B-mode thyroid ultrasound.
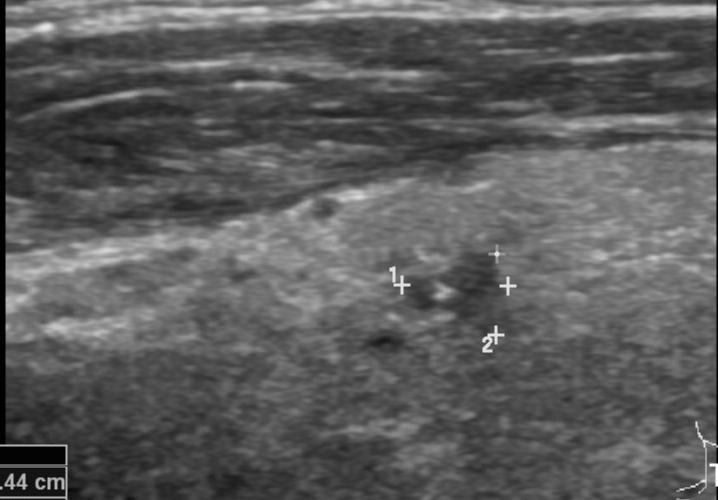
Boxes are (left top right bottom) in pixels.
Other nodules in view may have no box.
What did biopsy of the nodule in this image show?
Biopsy showed a malignant nodule.
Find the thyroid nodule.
(408 251 496 333)